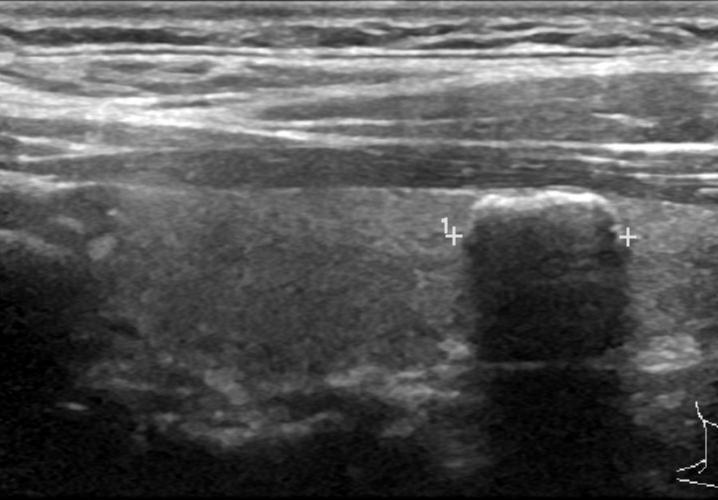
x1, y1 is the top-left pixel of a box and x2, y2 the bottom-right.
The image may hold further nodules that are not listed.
This is a B-mode ultrasound image of the thyroid gland.
Ultrasound: A thyroid nodule is seen at (x1=474 y1=183 x2=619 y2=260). Its width is about a fifth of the image's.
Biopsy: Benign nodule.